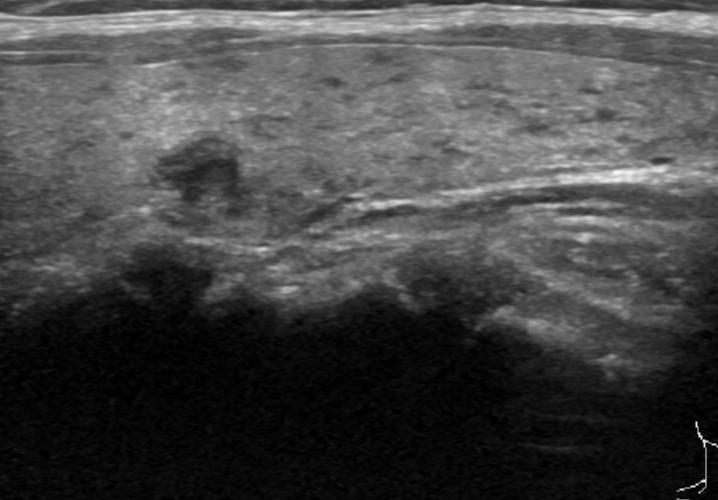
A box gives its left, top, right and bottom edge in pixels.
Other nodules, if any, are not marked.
B-mode ultrasound of the thyroid.
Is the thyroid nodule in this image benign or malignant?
It was malignant on biopsy.
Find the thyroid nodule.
[148, 118, 259, 219]